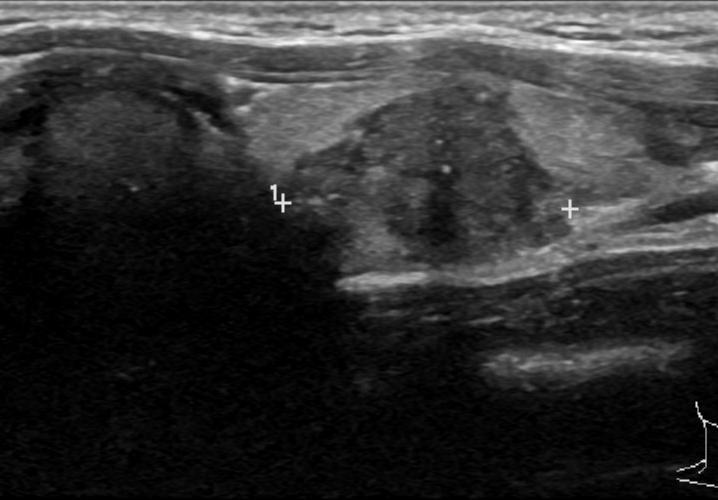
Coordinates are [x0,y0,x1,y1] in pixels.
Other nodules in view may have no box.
Ultrasound of the thyroid gland, two-dimensional grey-scale view.
{"nodules": [{"box": [285,82,558,274]}], "biopsy": "malignant"}